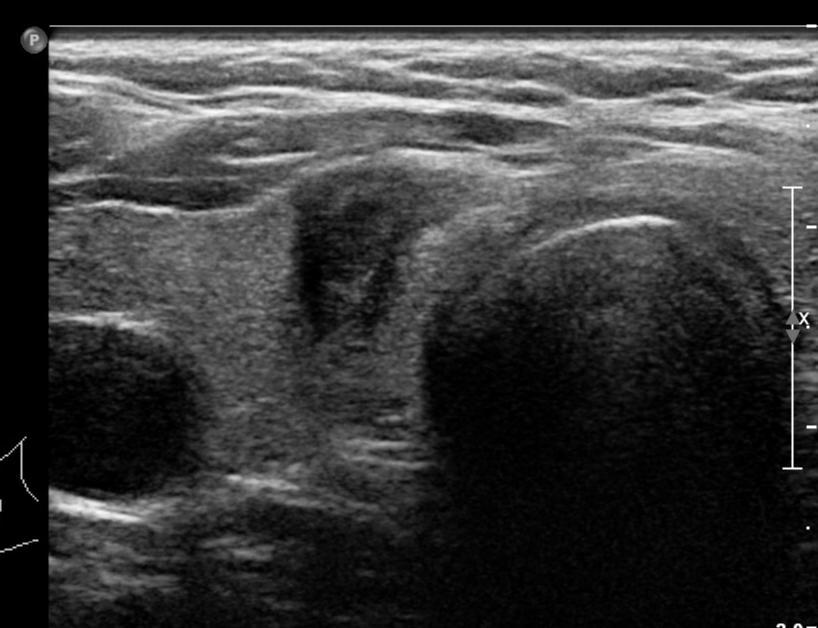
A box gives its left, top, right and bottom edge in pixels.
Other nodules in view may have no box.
B-mode thyroid ultrasound.
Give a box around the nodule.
[262, 144, 483, 356]
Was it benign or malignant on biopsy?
Biopsy showed a malignant nodule.